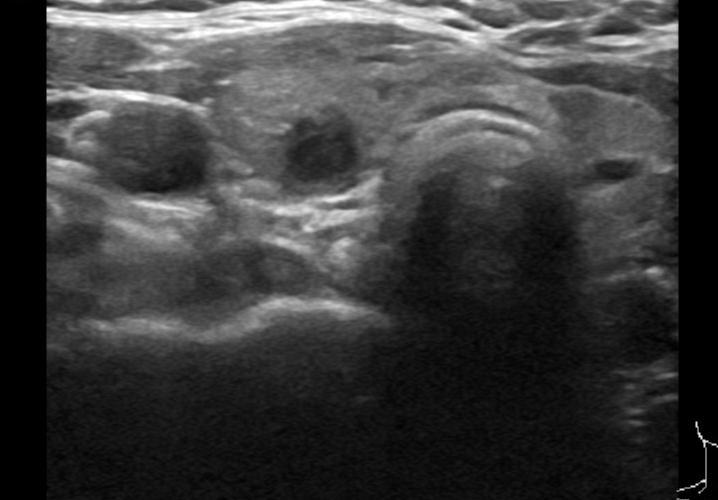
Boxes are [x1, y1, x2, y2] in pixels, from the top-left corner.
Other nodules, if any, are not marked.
B-mode thyroid ultrasound.
A nodule lies at [277, 104, 366, 194]. It was malignant on biopsy.